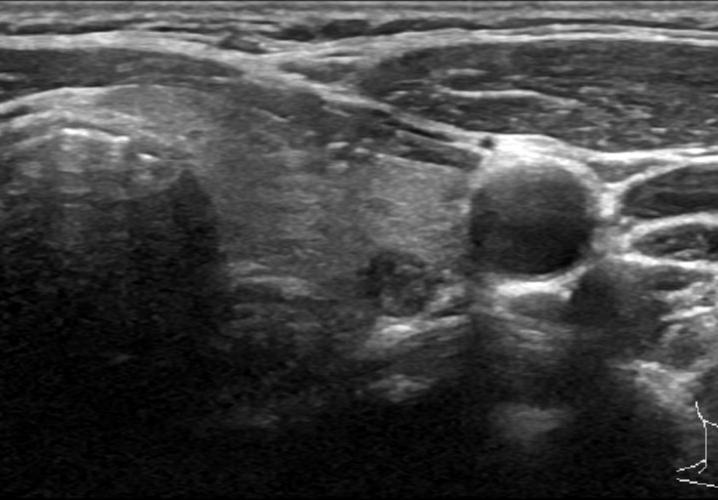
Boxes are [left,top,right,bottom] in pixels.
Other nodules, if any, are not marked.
Neck ultrasound showing the thyroid, grey scale.
Location: [353,238,442,328]
Pathology: malignant